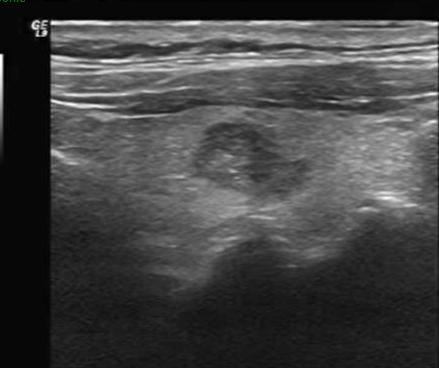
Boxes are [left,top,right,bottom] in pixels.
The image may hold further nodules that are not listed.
Still image from a thyroid ultrasound examination.
Biopsy result: malignant
Nodule: [183,110,317,216]